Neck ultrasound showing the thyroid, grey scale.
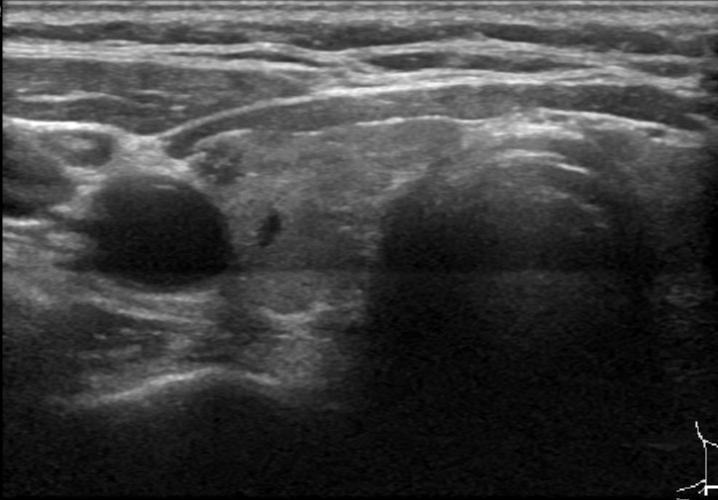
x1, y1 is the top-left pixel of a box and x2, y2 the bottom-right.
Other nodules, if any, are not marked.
Findings: A nodule lies at (x1=183 y1=126 x2=259 y2=196).
Pathology: Malignant.